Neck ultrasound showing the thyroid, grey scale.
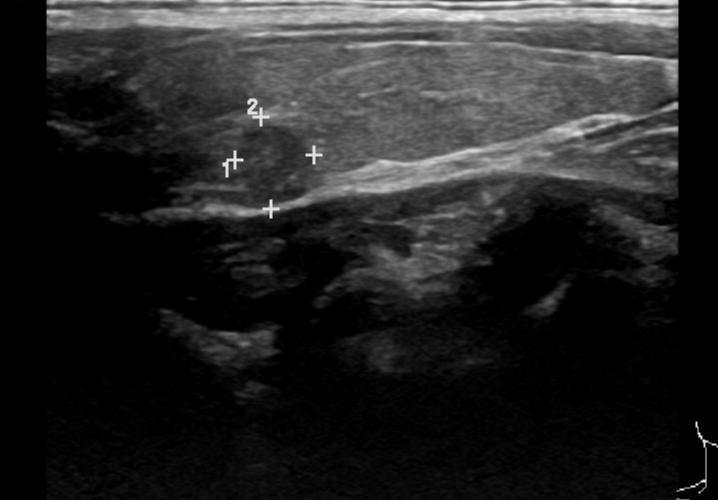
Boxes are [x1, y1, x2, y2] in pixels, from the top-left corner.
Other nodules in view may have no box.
Location: [228, 123, 311, 204]
Pathology: malignant